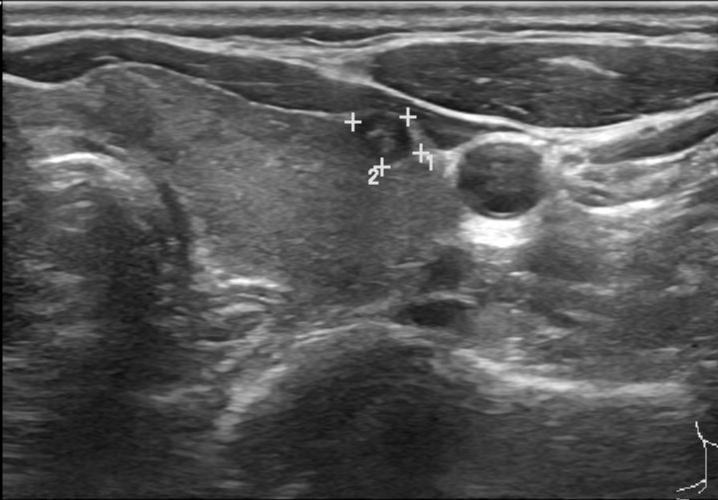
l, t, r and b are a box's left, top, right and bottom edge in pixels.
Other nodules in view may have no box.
Thyroid sonogram, B-mode.
A thyroid nodule is seen at (l=354, t=110, r=417, b=168). It spans less than a tenth of the image width. It was malignant on biopsy.